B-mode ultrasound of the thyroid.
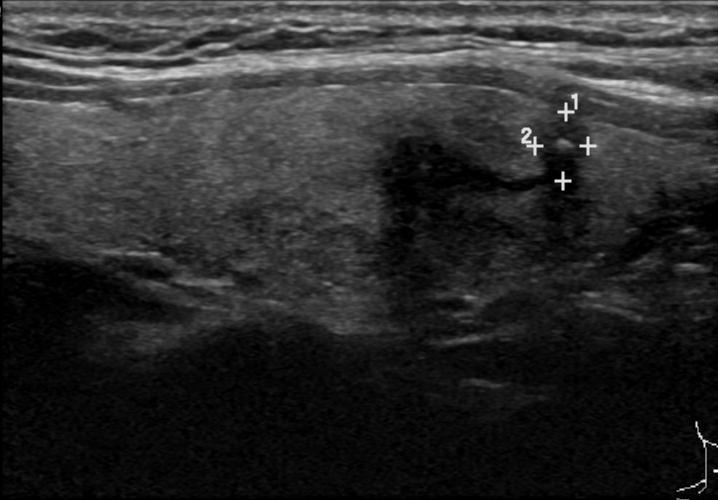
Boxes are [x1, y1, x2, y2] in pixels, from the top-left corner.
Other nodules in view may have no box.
FINDINGS
The nodule is at [532, 108, 589, 177].
BIOPSY
Malignant.